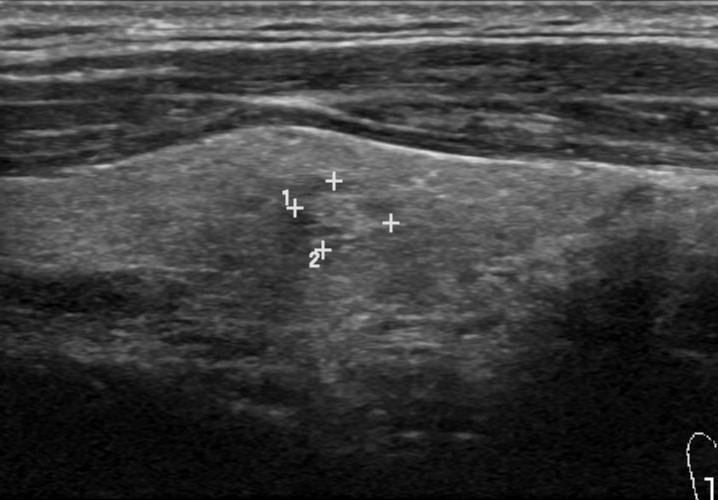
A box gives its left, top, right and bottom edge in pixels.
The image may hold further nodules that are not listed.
Neck ultrasound showing the thyroid, grey scale.
A benign thyroid nodule, confirmed by biopsy, at [291, 179, 387, 253]. It spans about an eighth of the image width.